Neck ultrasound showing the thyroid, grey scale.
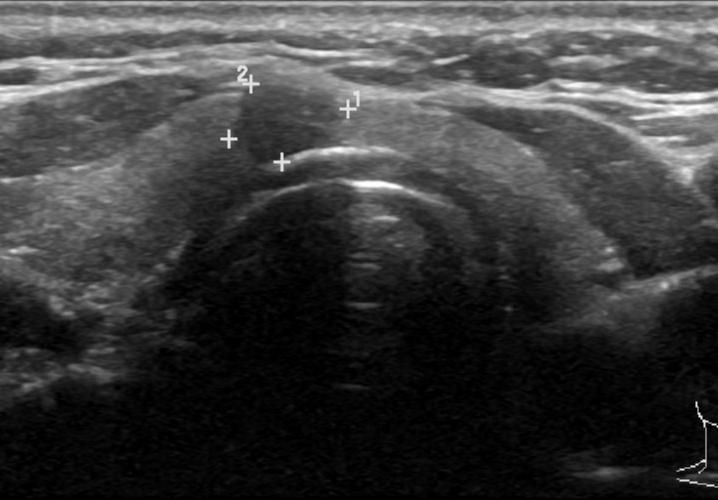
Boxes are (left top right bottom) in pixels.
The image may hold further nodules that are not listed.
A thyroid nodule is seen at (229 83 343 161). It was malignant on biopsy.